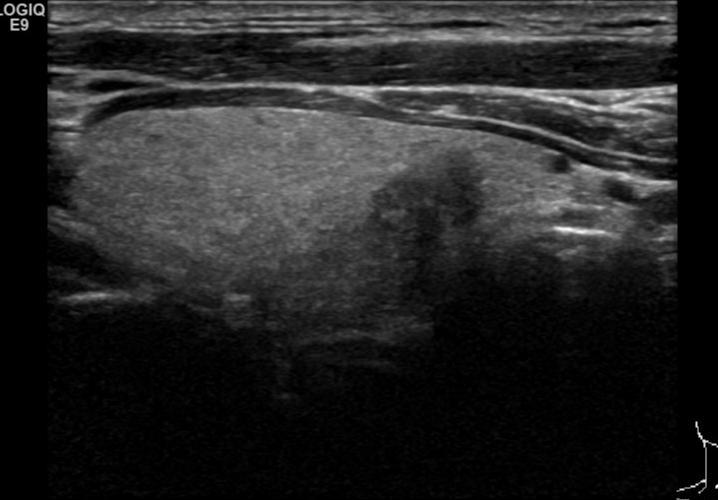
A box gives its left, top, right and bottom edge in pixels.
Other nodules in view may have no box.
Thyroid sonogram, B-mode.
A thyroid nodule occupies [354, 133, 496, 256]. Biopsy result: malignant.